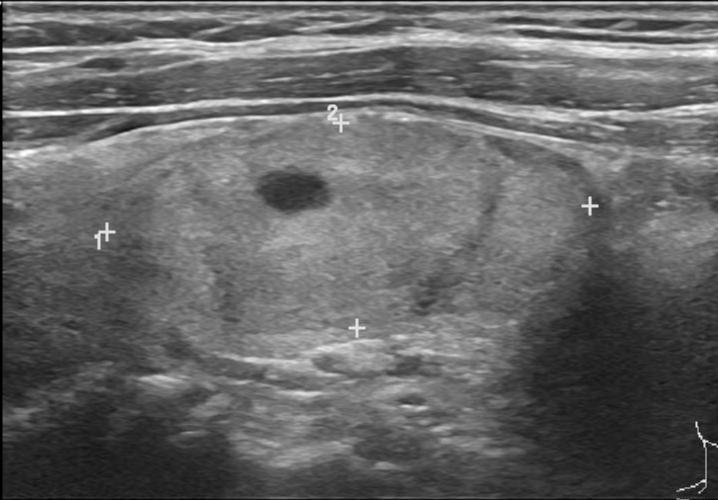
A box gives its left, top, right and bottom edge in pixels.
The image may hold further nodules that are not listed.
Thyroid sonogram, B-mode.
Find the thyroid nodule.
At [103, 118, 602, 345].
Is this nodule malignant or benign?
Benign.